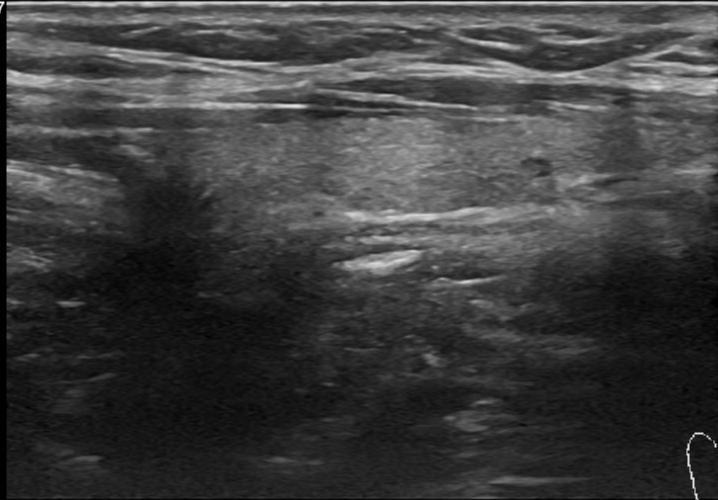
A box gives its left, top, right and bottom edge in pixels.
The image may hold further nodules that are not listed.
B-mode thyroid ultrasound.
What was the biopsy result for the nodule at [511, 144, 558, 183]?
Biopsy showed a benign nodule.